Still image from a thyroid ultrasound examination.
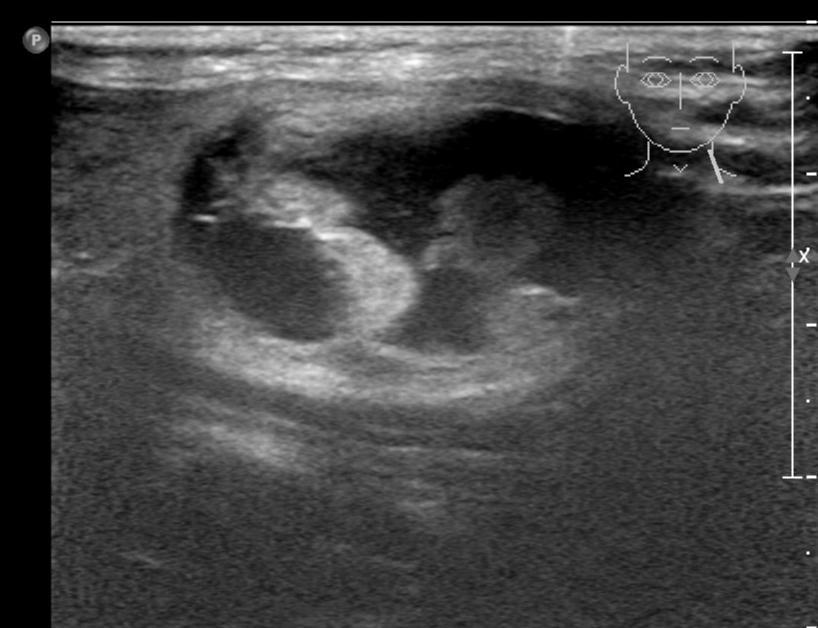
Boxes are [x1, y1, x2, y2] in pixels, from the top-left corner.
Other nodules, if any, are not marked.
A benign thyroid nodule, confirmed by biopsy, at [162, 91, 627, 352].